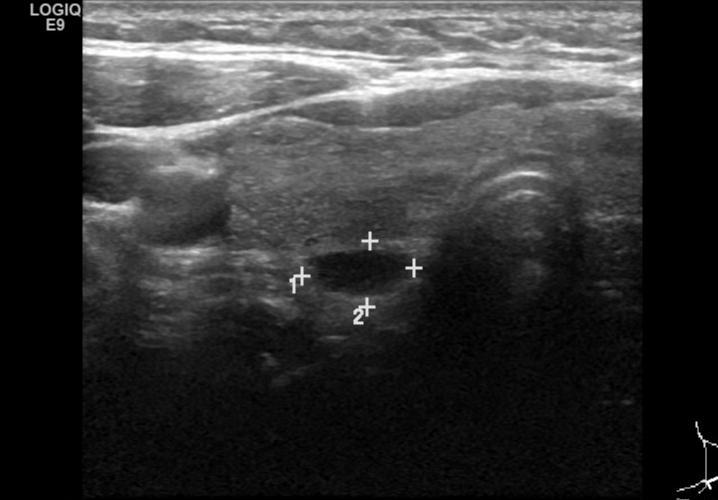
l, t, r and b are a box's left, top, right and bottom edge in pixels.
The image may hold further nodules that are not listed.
Still image from a thyroid ultrasound examination.
A thyroid nodule occupies (l=307, t=247, r=405, b=295). Benign on biopsy.